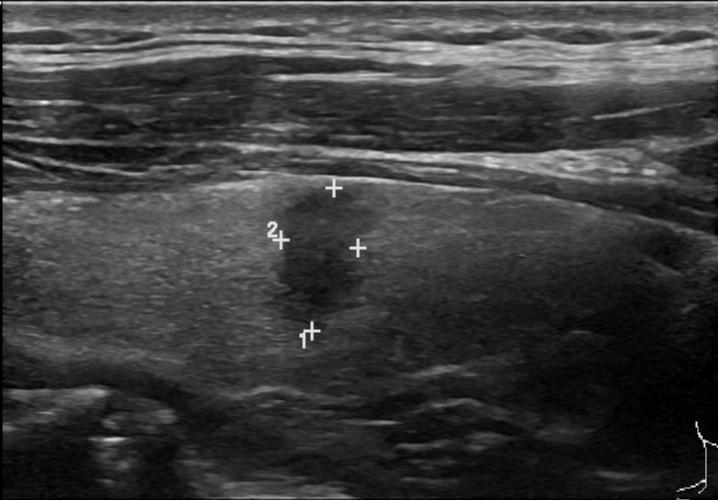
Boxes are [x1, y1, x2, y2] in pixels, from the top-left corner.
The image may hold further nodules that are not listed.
This is a B-mode ultrasound image of the thyroid gland.
Thyroid nodule at [272, 183, 372, 323]. Its width is about an eighth of the image's. It was malignant on biopsy.